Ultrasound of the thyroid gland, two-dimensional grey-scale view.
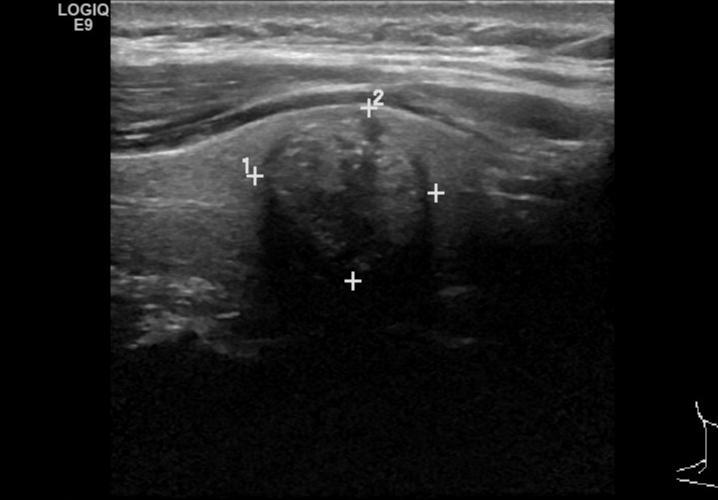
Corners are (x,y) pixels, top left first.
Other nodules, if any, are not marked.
Location: (265,110) to (432,266)
Pathology: malignant